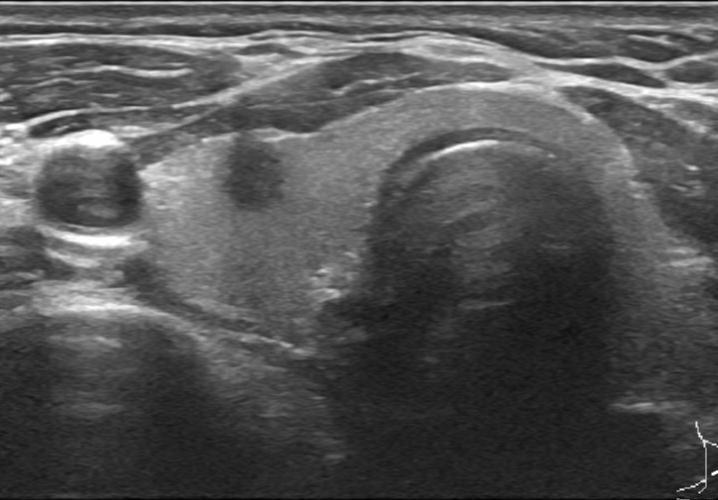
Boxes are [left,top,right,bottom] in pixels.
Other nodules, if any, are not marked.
Neck ultrasound showing the thyroid, grey scale.
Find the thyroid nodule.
[212,126,294,218]
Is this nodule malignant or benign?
Malignant on biopsy.